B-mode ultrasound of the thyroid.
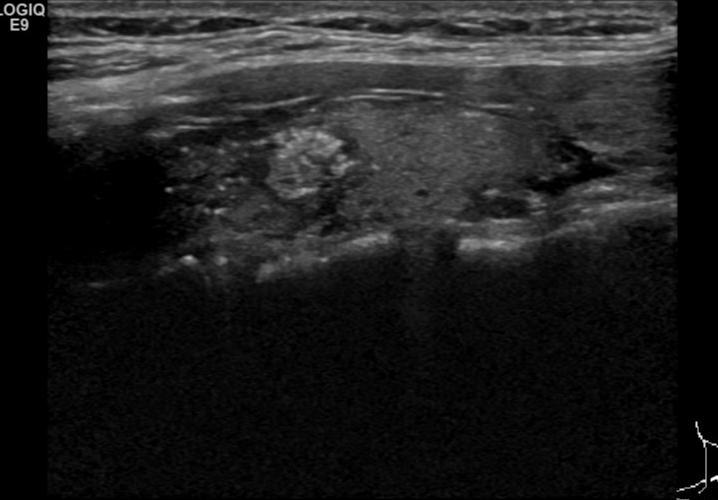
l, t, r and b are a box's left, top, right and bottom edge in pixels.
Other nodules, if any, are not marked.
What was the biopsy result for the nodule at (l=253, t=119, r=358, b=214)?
Malignant.